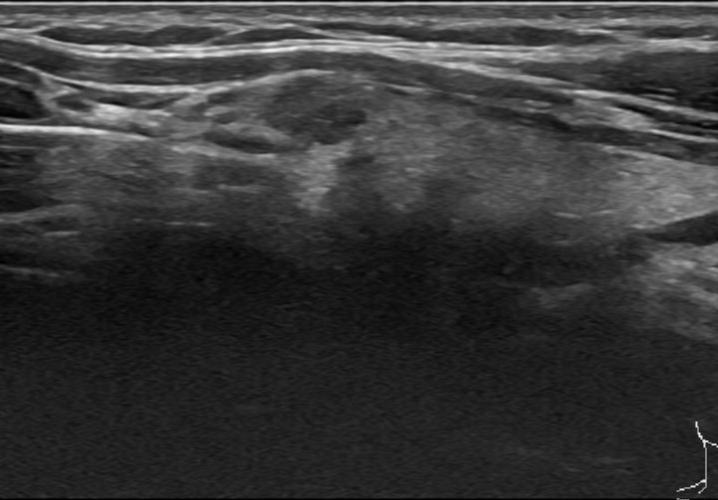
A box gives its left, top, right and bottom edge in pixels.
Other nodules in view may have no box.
Still image from a thyroid ultrasound examination.
{"nodules": [{"box": [261, 69, 382, 155]}], "biopsy": "malignant"}